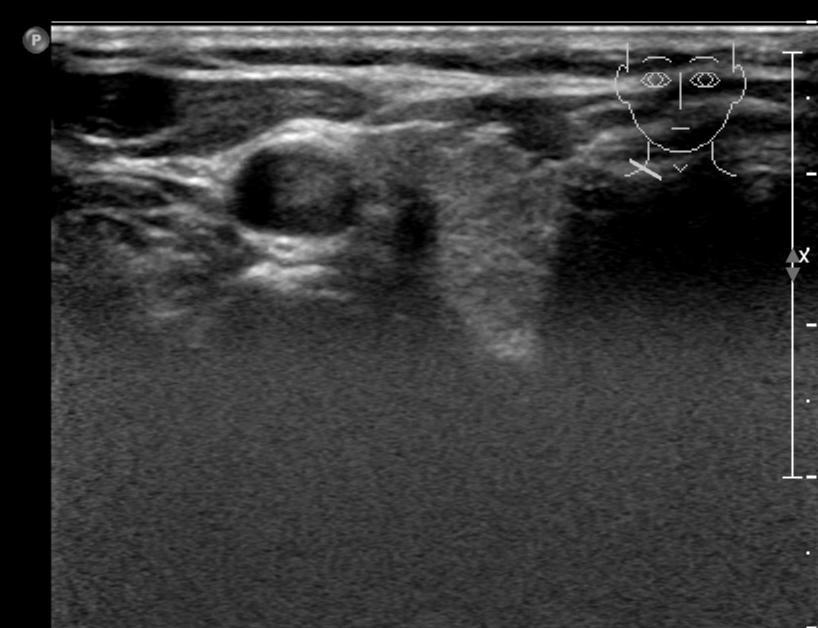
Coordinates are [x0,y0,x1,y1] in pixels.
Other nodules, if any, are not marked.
Still image from a thyroid ultrasound examination.
The nodule is at [375,173,452,291]. Biopsy showed it to be malignant.